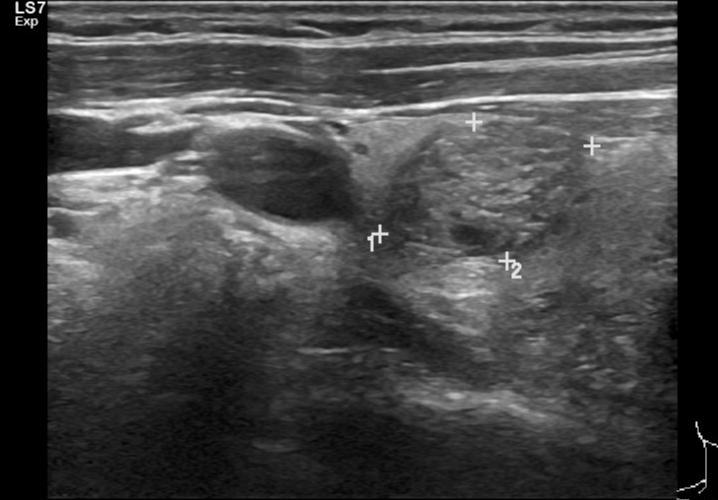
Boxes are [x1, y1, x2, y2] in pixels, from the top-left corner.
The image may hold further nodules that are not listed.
This is a B-mode ultrasound image of the thyroid gland.
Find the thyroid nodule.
The nodule is at [381, 118, 589, 256].
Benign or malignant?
Benign on biopsy.